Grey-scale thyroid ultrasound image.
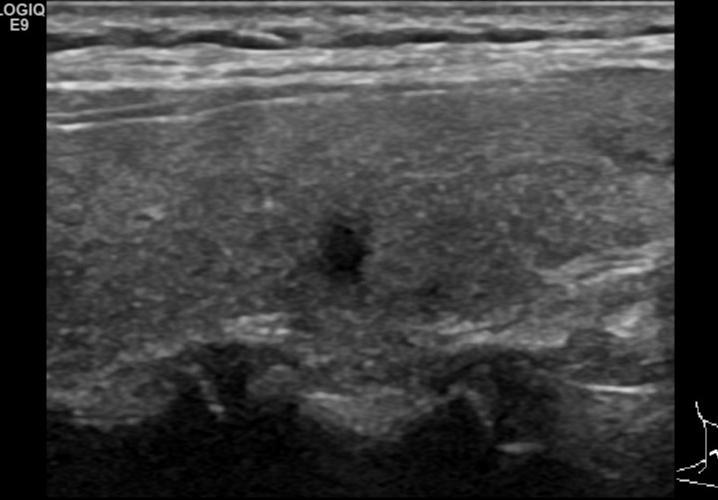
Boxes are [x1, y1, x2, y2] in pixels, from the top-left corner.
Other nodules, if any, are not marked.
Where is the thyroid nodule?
[295, 202, 382, 304]
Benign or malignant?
It was malignant on biopsy.